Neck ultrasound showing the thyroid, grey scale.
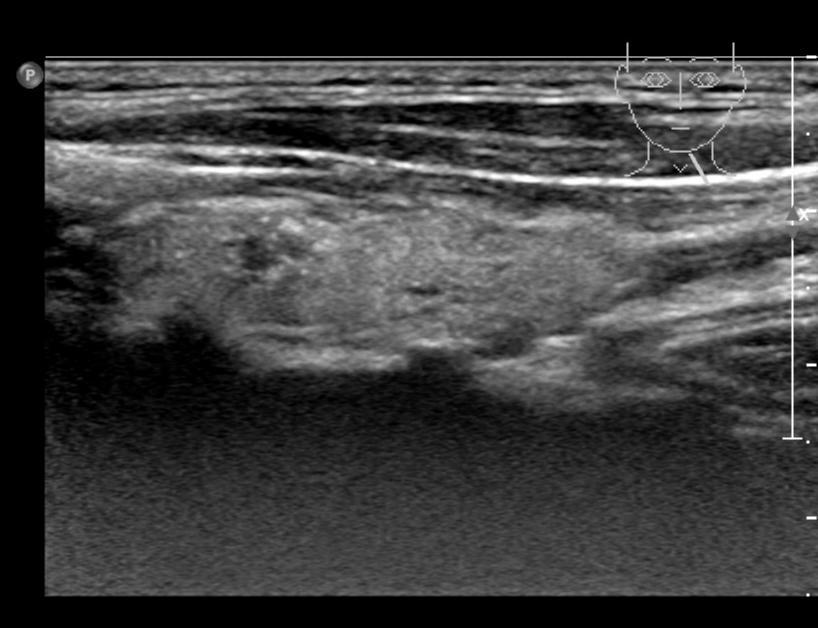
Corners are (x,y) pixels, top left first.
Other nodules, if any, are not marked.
Malignant nodule (biopsy-confirmed): (209,207) to (326,289).